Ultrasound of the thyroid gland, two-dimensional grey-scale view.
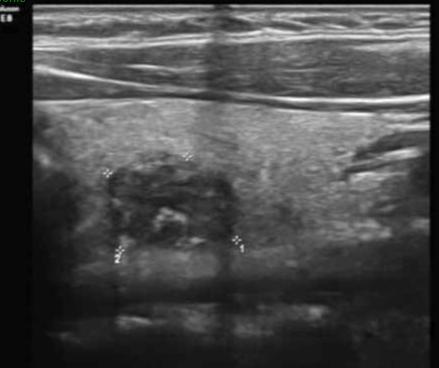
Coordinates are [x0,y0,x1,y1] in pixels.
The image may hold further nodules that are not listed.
A thyroid nodule occupies [102,146,240,260]. It spans about a third of the image width. It was malignant on biopsy.